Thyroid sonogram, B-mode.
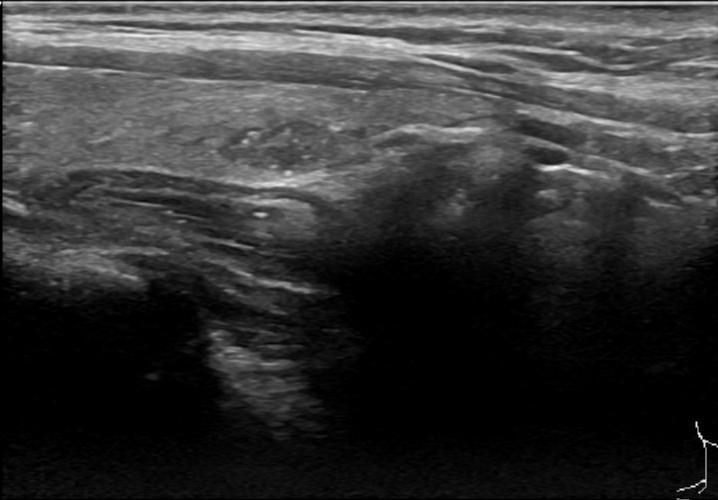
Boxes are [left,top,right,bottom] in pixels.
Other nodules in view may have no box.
{"nodules": [{"box": [204,109,330,180]}], "biopsy": "malignant"}